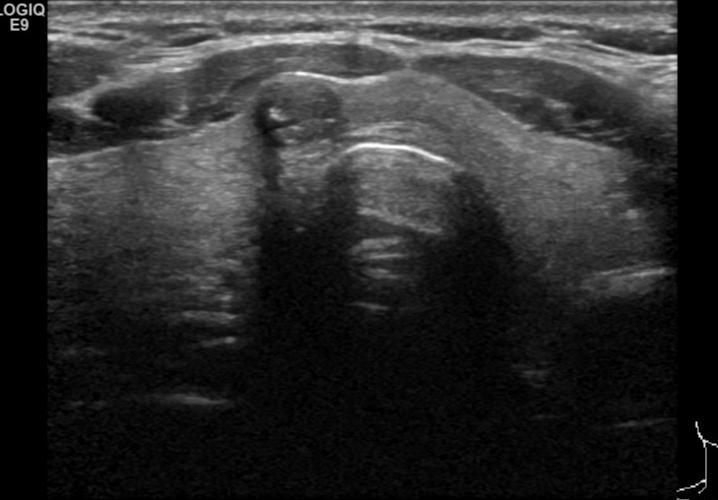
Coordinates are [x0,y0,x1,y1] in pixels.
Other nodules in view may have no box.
Ultrasound of the thyroid gland, two-dimensional grey-scale view.
Finding: A thyroid nodule is seen at [252,70,354,150]. Its width is about an eighth of the image's.
Outcome: Malignant nodule.